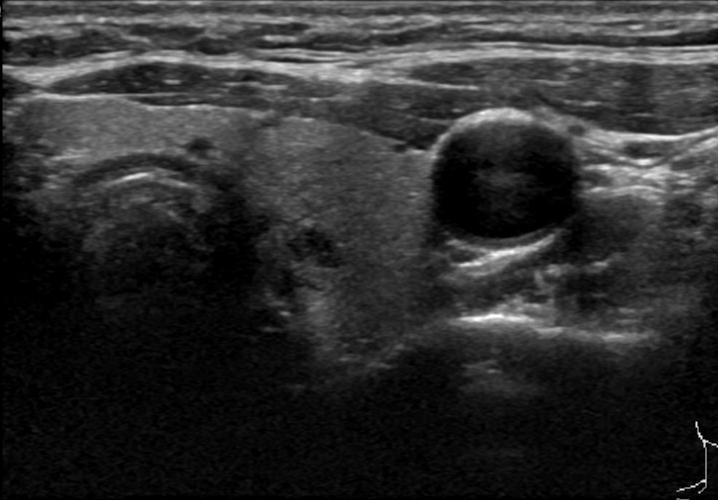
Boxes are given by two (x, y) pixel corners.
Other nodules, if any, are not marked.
Thyroid sonogram, B-mode.
FINDINGS
Thyroid nodule at (279, 210)-(353, 278).
BIOPSY
Benign.